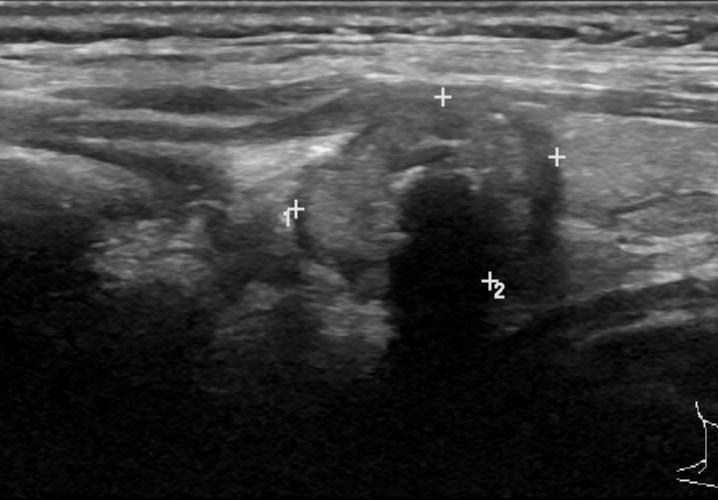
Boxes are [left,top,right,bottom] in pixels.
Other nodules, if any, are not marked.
B-mode thyroid ultrasound.
{"nodules": [{"box": [289,99,568,281]}], "biopsy": "malignant"}